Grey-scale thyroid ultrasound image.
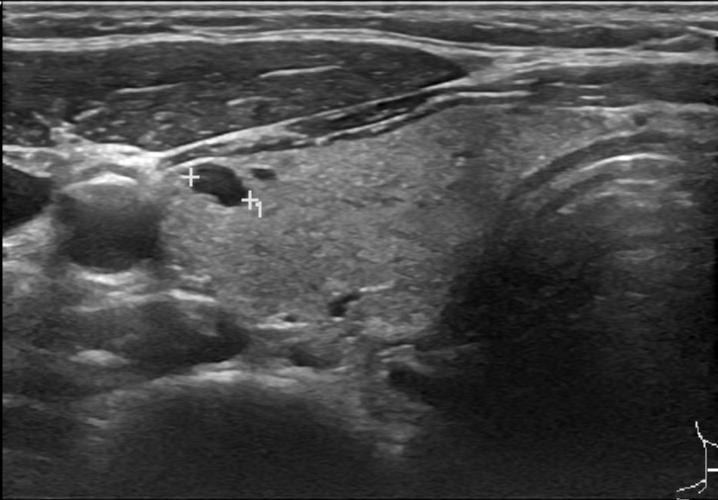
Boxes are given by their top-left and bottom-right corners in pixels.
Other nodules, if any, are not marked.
Location: (190,153) to (248,213)
Pathology: benign